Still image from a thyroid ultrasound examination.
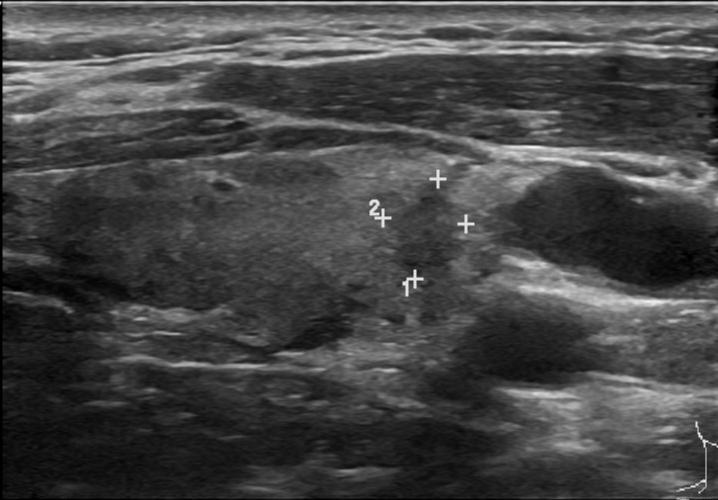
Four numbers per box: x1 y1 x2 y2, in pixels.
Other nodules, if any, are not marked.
nodule box: (384 174 460 284)
biopsy: malignant